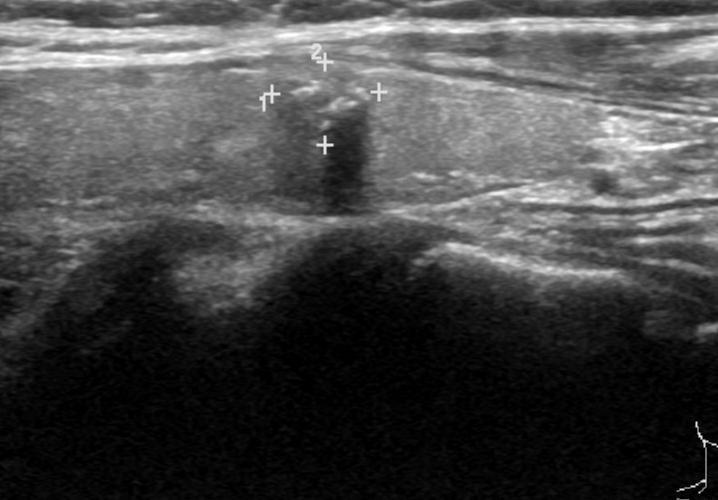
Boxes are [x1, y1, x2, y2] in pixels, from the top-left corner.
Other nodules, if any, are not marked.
Neck ultrasound showing the thyroid, grey scale.
A malignant thyroid nodule, confirmed by biopsy, at [277, 69, 368, 137]. It spans about an eighth of the image width.